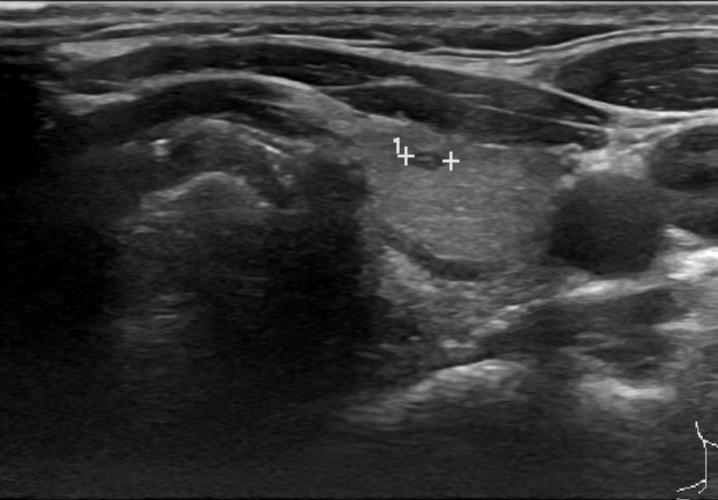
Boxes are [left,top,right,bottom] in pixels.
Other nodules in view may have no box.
Grey-scale thyroid ultrasound image.
Finding: A thyroid nodule occupies [410,143,438,175].
Outcome: Benign nodule.